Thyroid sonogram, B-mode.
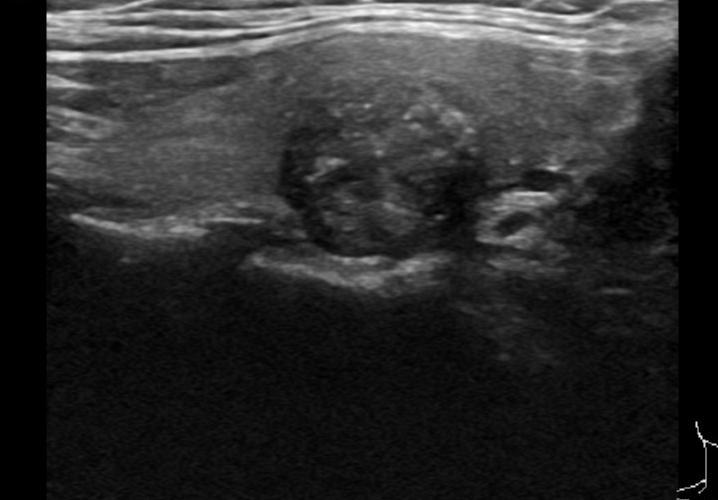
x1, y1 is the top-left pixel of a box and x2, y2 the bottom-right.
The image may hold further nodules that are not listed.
A thyroid nodule occupies (x1=267 y1=68 x2=496 y2=270). Biopsy confirmed a malignant nodule.